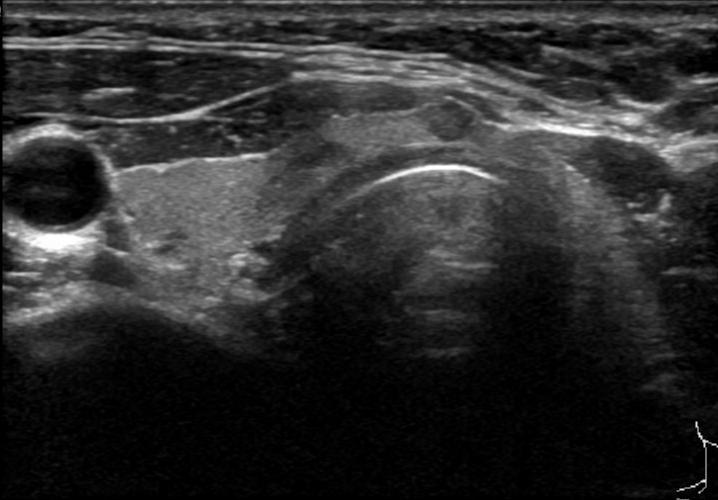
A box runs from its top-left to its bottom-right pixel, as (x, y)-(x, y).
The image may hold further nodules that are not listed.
Ultrasound of the thyroid gland, two-dimensional grey-scale view.
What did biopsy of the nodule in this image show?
It was malignant on biopsy.
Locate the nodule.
At (425, 96)-(481, 153).